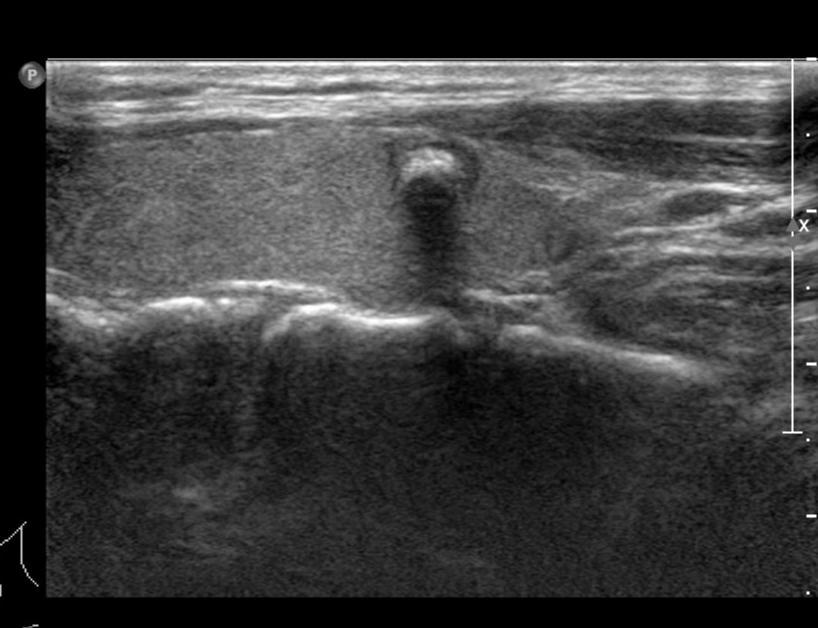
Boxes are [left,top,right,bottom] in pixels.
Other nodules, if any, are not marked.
Thyroid sonogram, B-mode.
Ultrasound: Thyroid nodule at [368,132,478,196].
Biopsy: Malignant nodule.